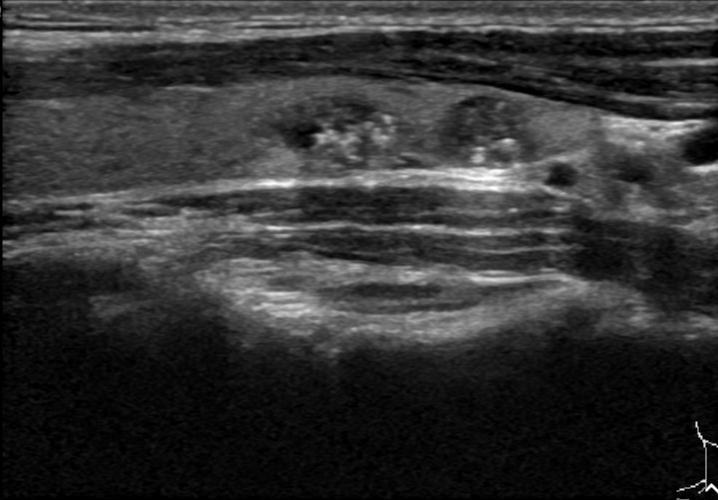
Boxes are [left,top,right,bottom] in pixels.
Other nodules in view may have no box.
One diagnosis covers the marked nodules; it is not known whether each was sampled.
Neck ultrasound showing the thyroid, grey scale.
{"nodules": [{"box": [276,89,394,164]}, {"box": [432,87,535,168]}], "recorded_diagnosis": "malignant"}